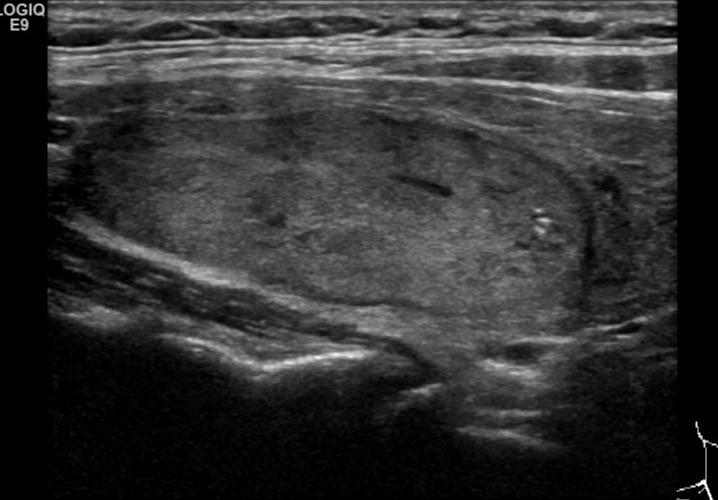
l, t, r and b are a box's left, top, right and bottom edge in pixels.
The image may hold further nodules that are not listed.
Still image from a thyroid ultrasound examination.
Location: (l=57, t=88, r=594, b=308)
Pathology: benign